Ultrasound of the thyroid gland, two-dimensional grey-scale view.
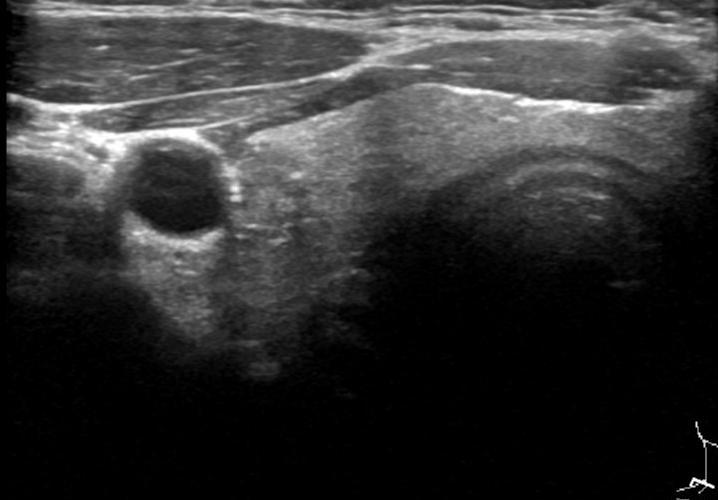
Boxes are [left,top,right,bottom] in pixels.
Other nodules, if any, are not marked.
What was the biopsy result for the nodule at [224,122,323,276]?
It was malignant on biopsy.